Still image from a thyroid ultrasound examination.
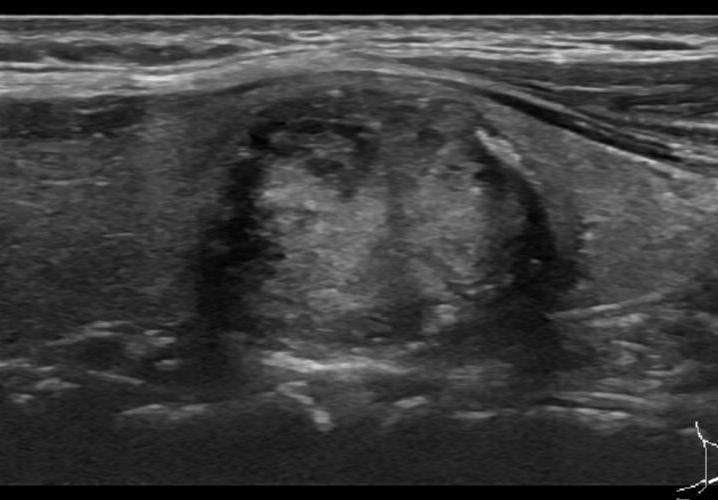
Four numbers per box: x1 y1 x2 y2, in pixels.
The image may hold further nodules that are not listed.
A thyroid nodule is seen at (190 90 569 368). It was malignant on biopsy.